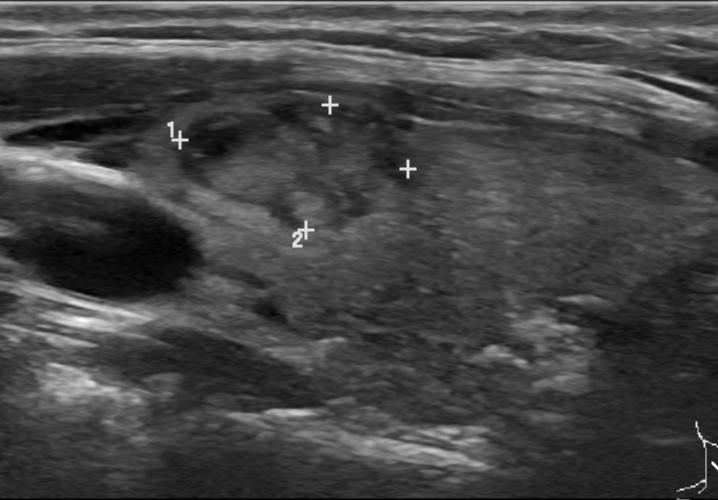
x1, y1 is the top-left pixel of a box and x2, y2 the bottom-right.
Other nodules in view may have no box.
This is a B-mode ultrasound image of the thyroid gland.
There is a thyroid nodule at (x1=184 y1=91 x2=409 y2=228). Its width is about a third of the image's. Malignant on biopsy.